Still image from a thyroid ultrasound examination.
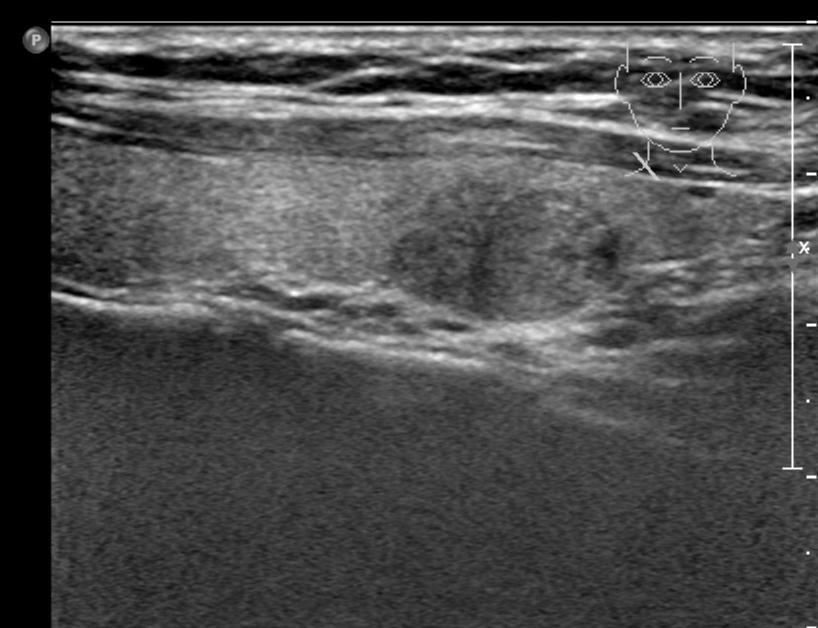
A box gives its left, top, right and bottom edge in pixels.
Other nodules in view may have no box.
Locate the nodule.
The nodule is at [390, 169, 629, 332].
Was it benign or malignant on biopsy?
Benign on biopsy.